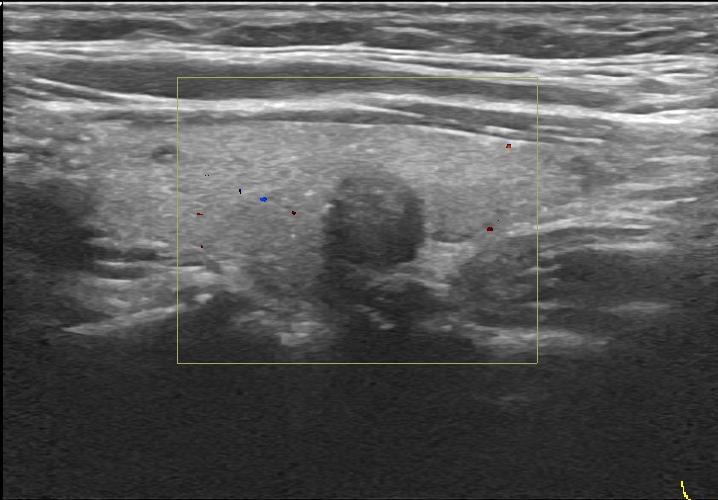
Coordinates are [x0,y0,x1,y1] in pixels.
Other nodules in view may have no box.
Ultrasound image of the thyroid gland.
Location: [315,166,432,279]
Pathology: malignant